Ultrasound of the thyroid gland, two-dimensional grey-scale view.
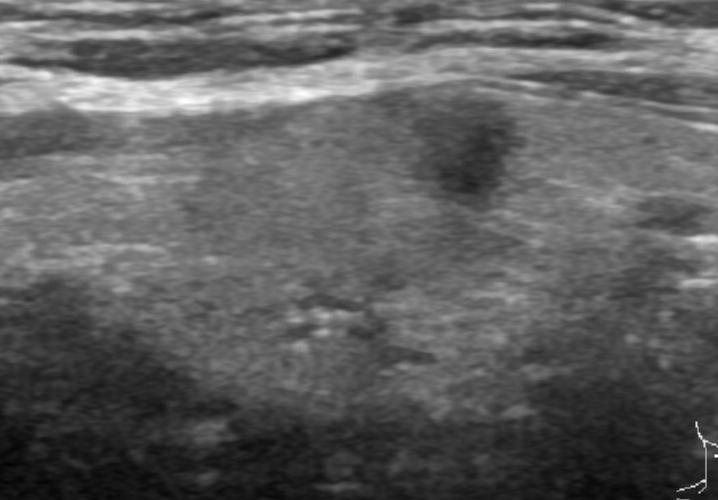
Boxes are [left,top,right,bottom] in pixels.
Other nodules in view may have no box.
A malignant thyroid nodule, confirmed by biopsy, at [390,81,526,214].